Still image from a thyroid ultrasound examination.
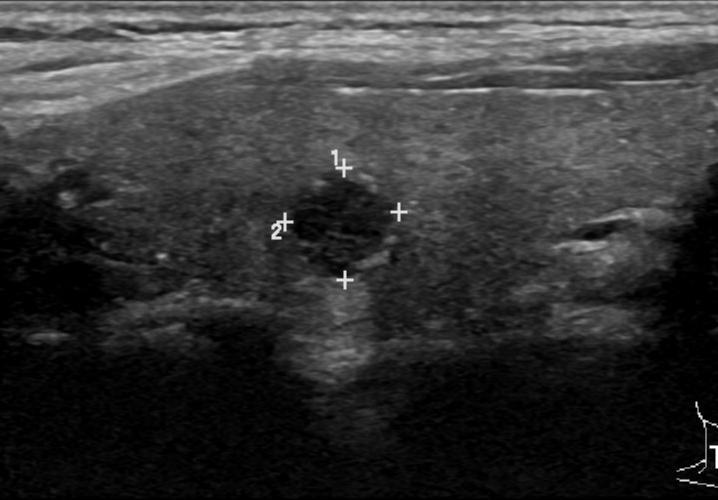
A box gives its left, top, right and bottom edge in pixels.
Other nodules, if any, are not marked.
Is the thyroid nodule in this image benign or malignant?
Malignant on biopsy.
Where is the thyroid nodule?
At [287, 171, 386, 268].